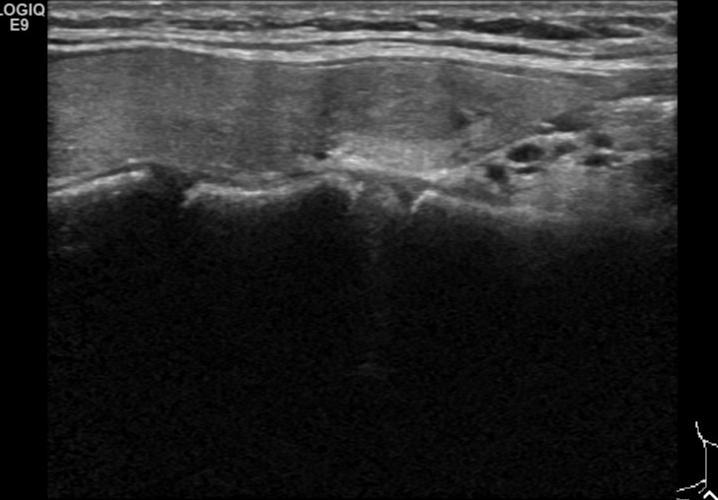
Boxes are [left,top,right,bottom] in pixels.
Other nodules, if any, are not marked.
This is a B-mode ultrasound image of the thyroid gland.
Biopsy-proven benign nodule at [308,53,486,152].